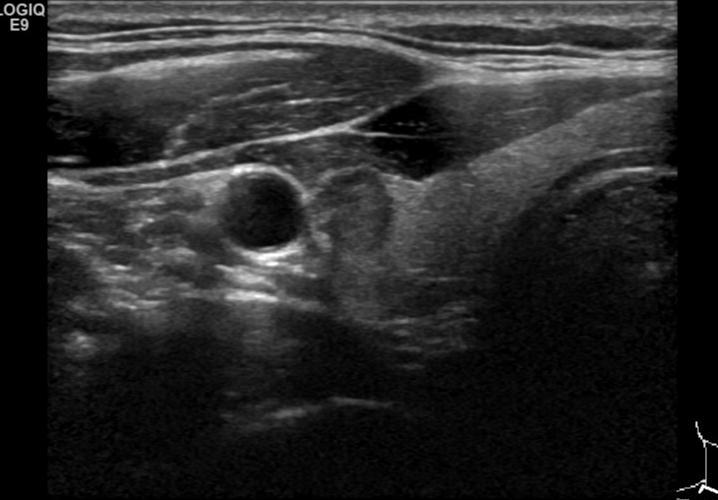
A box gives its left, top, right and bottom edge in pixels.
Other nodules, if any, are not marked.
B-mode thyroid ultrasound.
{"nodules": [{"box": [321, 169, 400, 256]}], "biopsy": "malignant"}